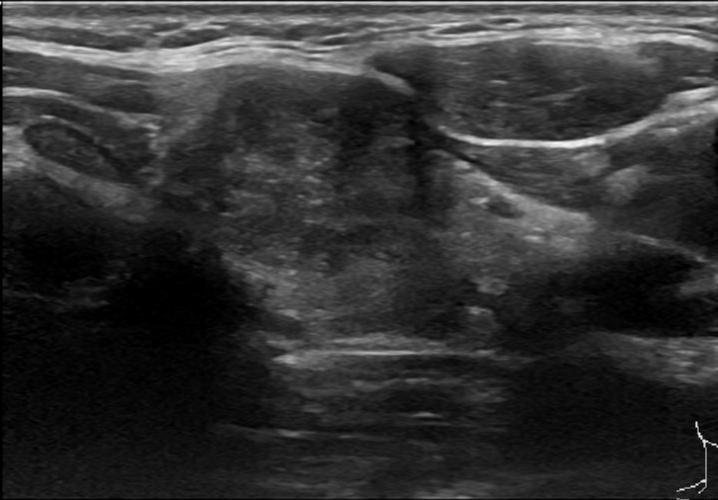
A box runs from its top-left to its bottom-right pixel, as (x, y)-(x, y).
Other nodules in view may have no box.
This is a B-mode ultrasound image of the thyroid gland.
Thyroid nodule at (161, 69)-(442, 278). It spans about two fifths of the image width. Biopsy showed it to be malignant.